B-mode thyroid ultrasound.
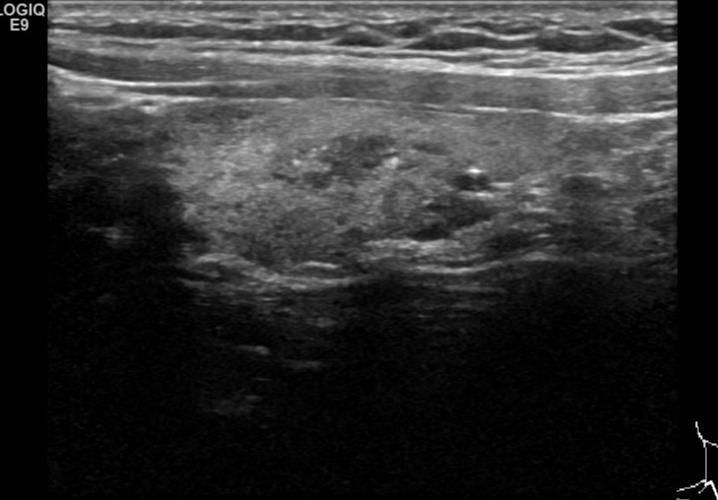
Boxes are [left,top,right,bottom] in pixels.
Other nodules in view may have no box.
A thyroid nodule is seen at [260,125,405,196]. The biopsy-confirmed diagnosis is malignant.